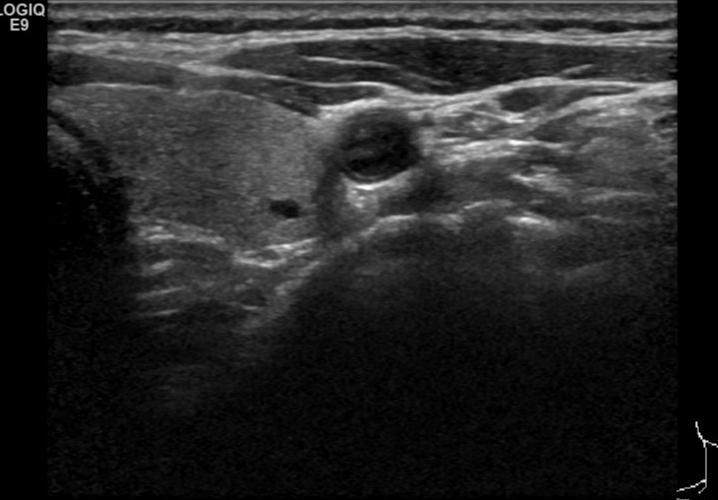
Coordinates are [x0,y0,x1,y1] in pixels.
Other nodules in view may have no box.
Still image from a thyroid ultrasound examination.
Findings: The nodule is at [259,186,305,230].
Pathology: Benign.